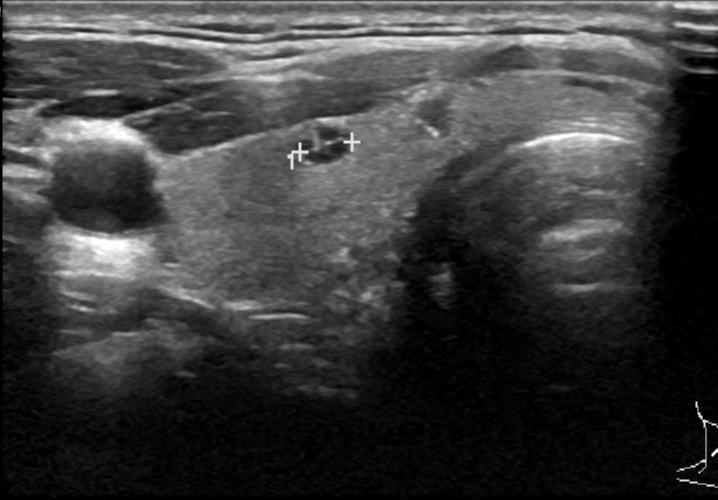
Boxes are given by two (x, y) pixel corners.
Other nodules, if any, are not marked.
B-mode ultrasound of the thyroid.
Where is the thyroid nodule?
At (295, 119)-(350, 164).
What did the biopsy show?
Benign on biopsy.